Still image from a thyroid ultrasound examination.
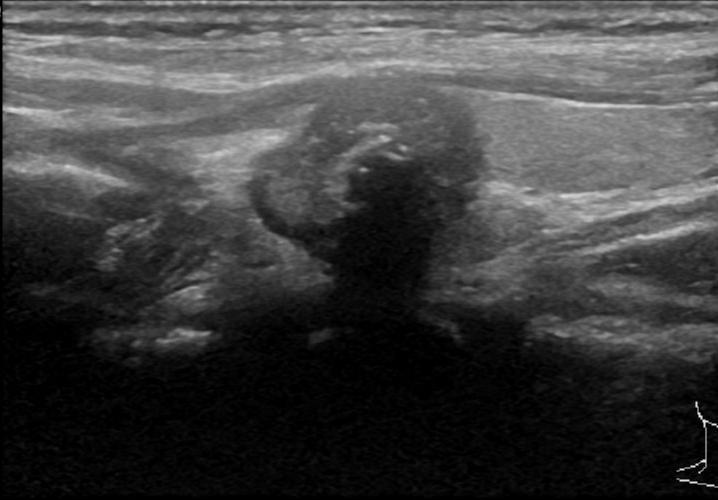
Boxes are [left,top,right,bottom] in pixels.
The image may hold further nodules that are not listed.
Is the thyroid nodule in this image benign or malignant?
Malignant on biopsy.
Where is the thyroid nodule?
At [243,64,513,296].